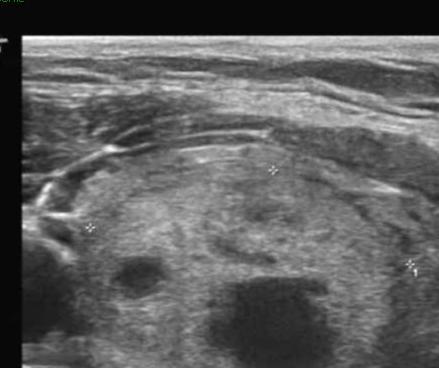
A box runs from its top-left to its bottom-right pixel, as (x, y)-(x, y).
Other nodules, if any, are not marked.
Ultrasound of the thyroid gland, two-dimensional grey-scale view.
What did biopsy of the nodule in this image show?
It was benign on biopsy.
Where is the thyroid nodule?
At (58, 142)-(420, 368).